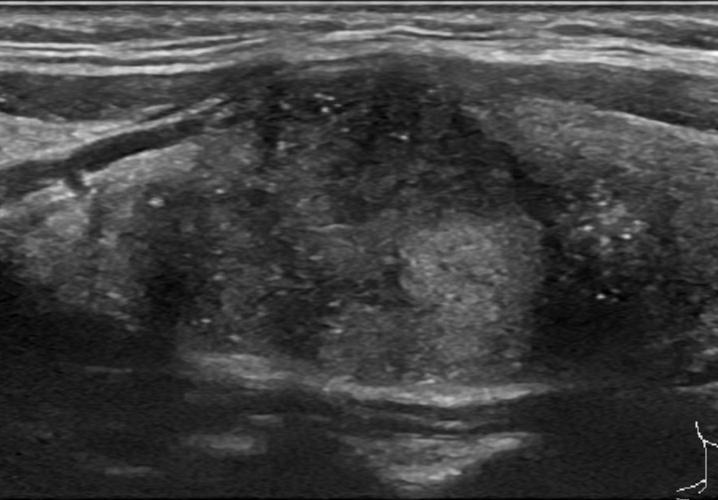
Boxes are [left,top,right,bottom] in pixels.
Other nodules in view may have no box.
This is a B-mode ultrasound image of the thyroid gland.
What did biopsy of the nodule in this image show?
Malignant.
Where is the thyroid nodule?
[95,66,690,389]